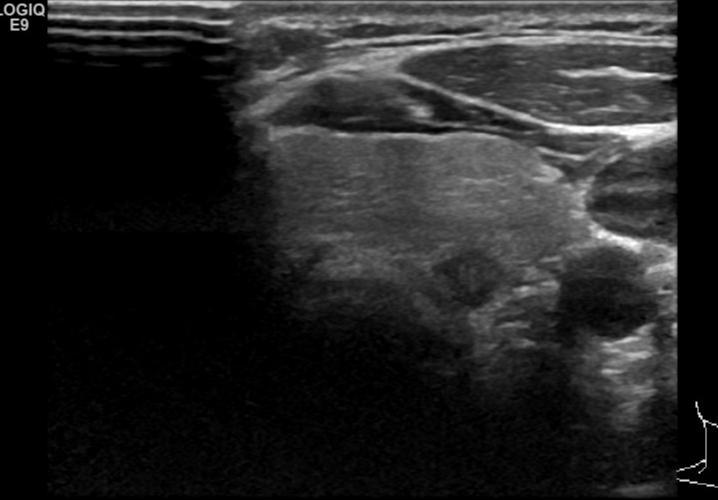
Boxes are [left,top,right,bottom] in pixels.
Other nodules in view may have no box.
Neck ultrasound showing the thyroid, grey scale.
{"nodules": [{"box": [426,239,511,311]}], "biopsy": "malignant"}